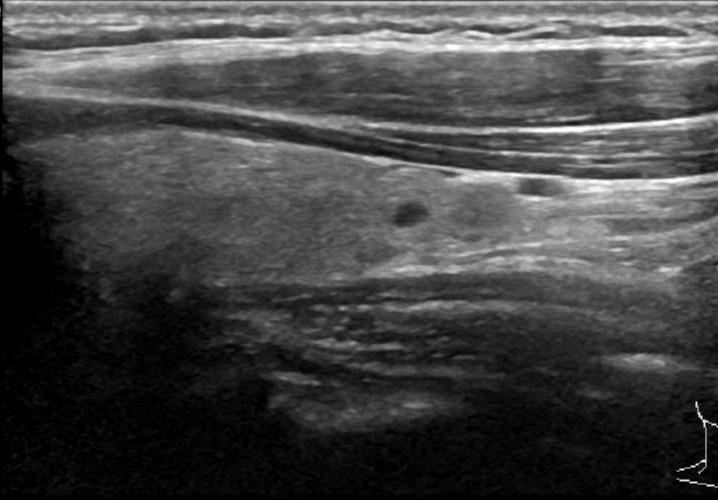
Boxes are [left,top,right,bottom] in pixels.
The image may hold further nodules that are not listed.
B-mode ultrasound of the thyroid.
{"nodules": [{"box": [386,198,436,234]}], "biopsy": "benign"}